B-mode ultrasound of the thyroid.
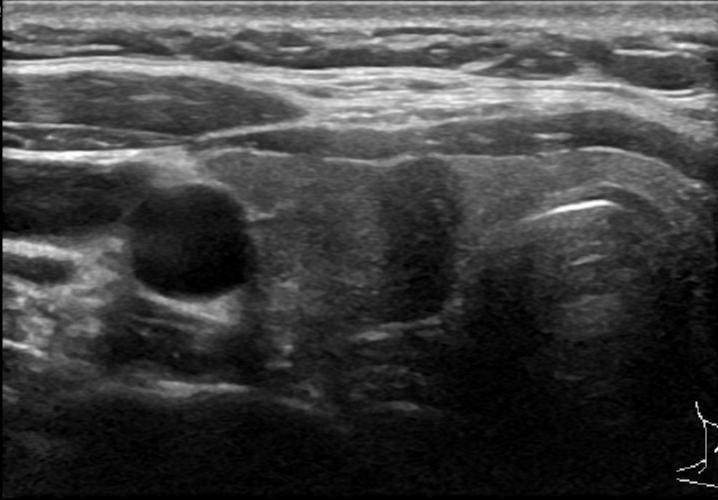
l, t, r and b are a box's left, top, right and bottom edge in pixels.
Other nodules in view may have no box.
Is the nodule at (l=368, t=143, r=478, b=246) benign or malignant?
Malignant.